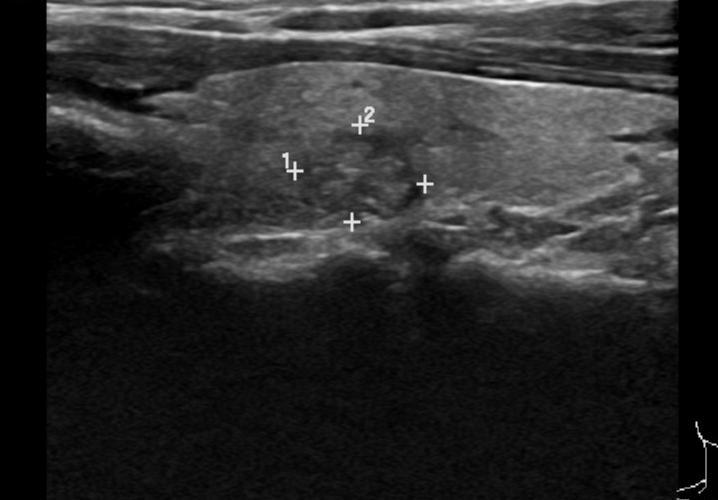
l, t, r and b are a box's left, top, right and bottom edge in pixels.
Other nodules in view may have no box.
B-mode thyroid ultrasound.
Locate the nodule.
At (l=302, t=122, r=419, b=213).
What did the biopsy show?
Malignant on biopsy.